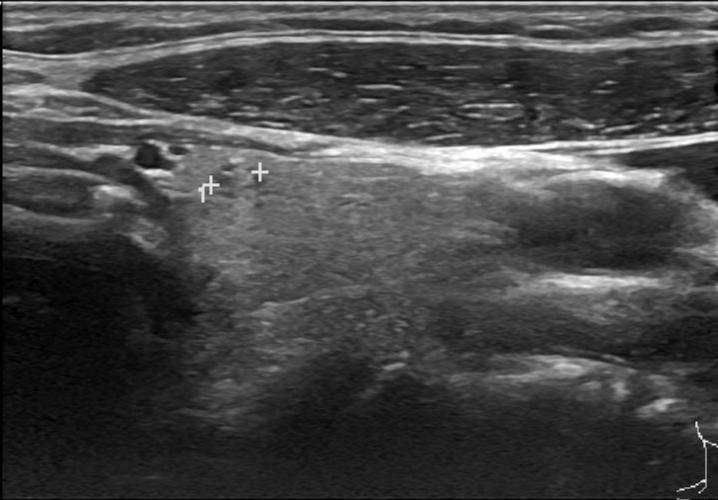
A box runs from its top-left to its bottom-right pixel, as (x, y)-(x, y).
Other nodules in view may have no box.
B-mode ultrasound of the thyroid.
Ultrasound: A nodule lies at (210, 155)-(250, 191).
Biopsy: Benign nodule.